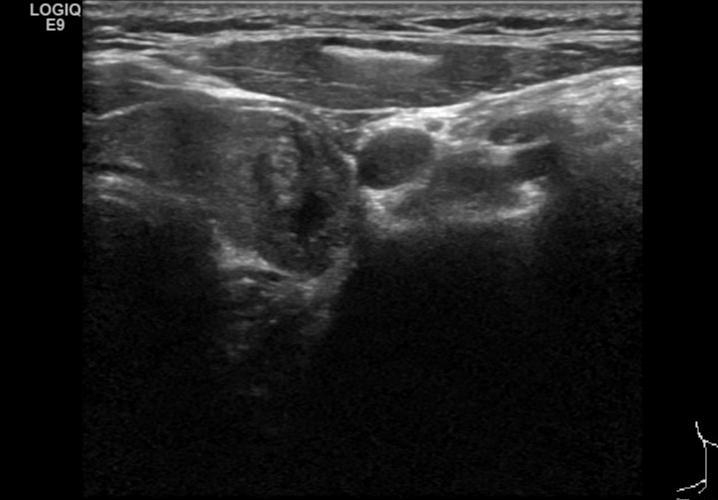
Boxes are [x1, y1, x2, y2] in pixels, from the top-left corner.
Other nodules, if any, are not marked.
Thyroid sonogram, B-mode.
{"nodules": [{"box": [237, 111, 350, 264]}], "biopsy": "malignant"}